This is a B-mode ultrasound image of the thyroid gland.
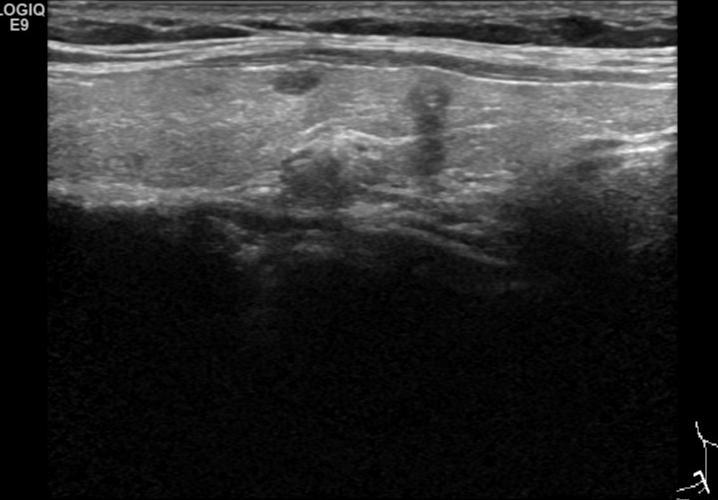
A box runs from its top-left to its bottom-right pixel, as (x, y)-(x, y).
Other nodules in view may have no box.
A thyroid nodule is seen at (269, 121)-(396, 207). Its width is about a sixth of the image's. Biopsy showed it to be malignant.